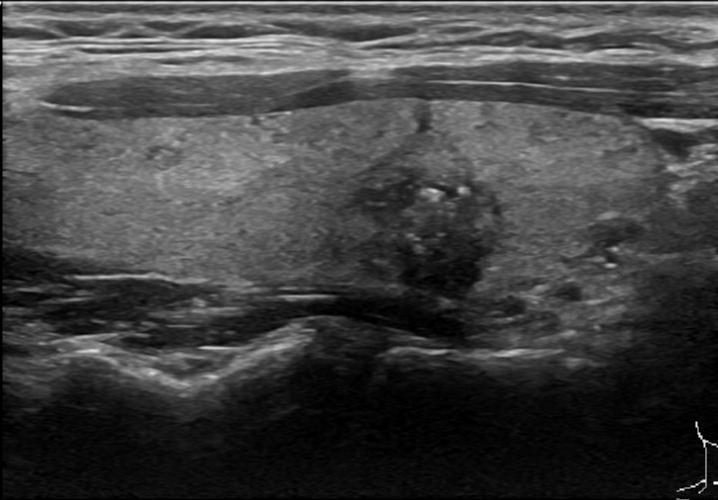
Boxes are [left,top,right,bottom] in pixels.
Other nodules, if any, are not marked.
Neck ultrasound showing the thyroid, grey scale.
{"nodules": [{"box": [349,155,510,298]}], "biopsy": "malignant"}